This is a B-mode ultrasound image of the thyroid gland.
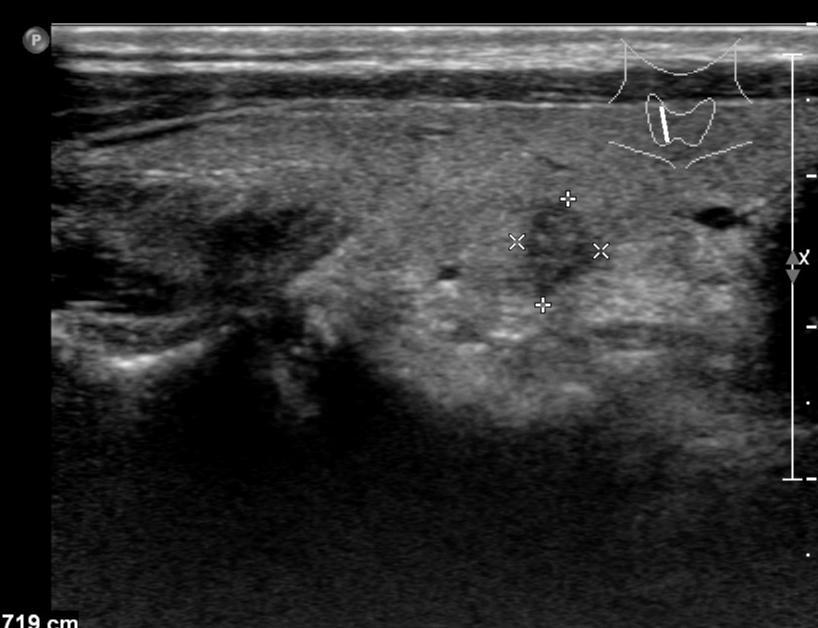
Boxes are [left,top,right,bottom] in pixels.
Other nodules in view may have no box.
A thyroid nodule occupies [524,197,594,296]. The biopsy-confirmed diagnosis is malignant.